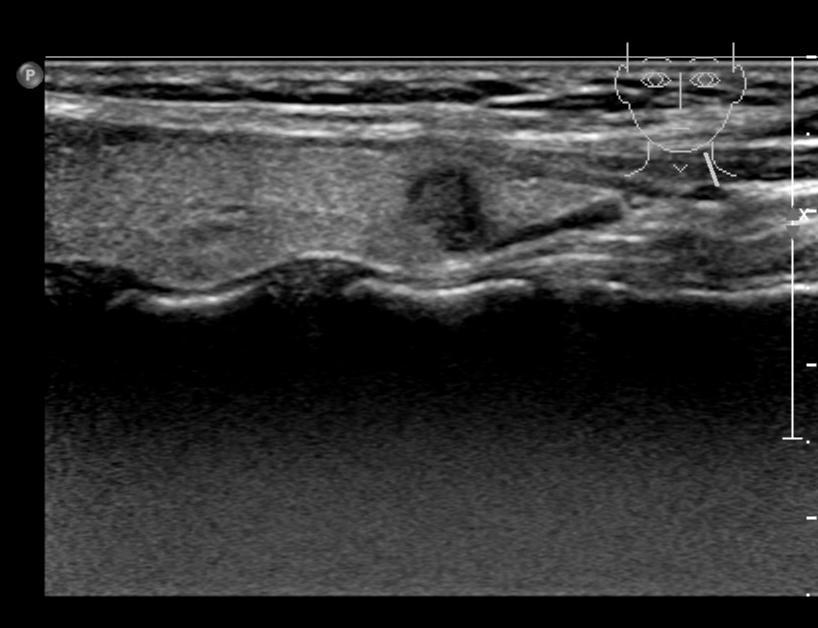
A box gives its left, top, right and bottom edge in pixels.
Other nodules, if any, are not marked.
Neck ultrasound showing the thyroid, grey scale.
FINDINGS
There is a thyroid nodule at [399, 156, 500, 262].
BIOPSY
Malignant.